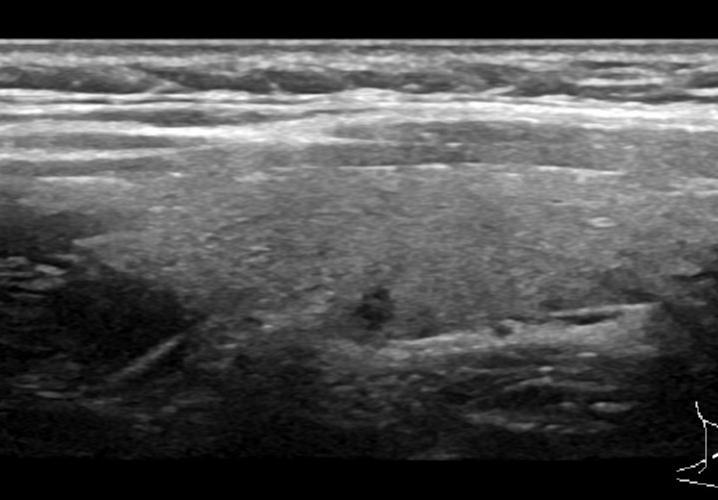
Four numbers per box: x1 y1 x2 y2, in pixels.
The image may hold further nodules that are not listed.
Thyroid sonogram, B-mode.
Ultrasound: There is a thyroid nodule at (347 283 406 337).
Biopsy: Benign nodule.